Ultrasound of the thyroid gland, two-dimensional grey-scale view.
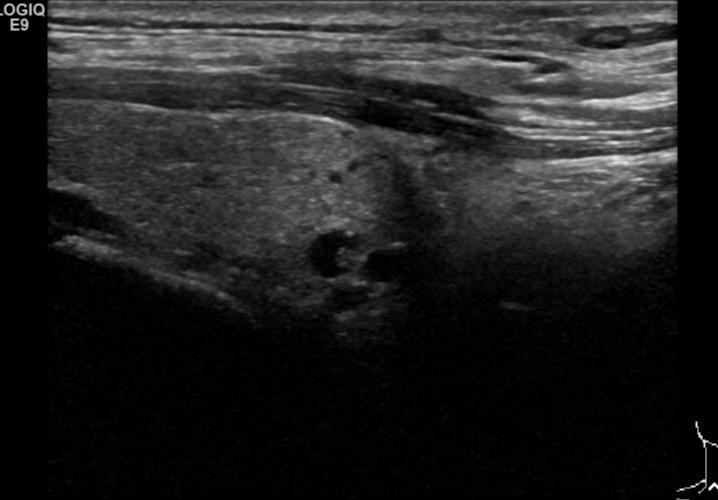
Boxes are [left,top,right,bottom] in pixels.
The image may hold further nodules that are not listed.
Biopsy-proven benign nodule at [294,229,377,281].